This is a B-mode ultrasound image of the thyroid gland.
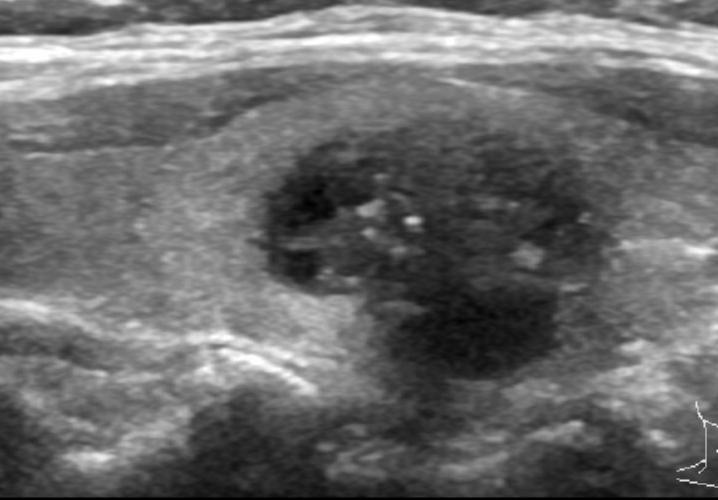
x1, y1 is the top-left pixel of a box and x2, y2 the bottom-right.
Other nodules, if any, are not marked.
Nodule: (x1=263 y1=115 x2=619 y2=379)
Biopsy result: malignant